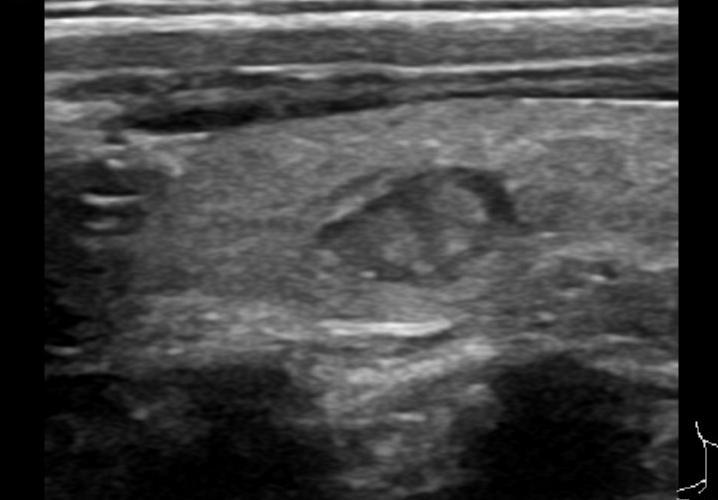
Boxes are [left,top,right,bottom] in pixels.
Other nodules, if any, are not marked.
This is a B-mode ultrasound image of the thyroid gland.
{"nodules": [{"box": [305,163,530,295]}], "biopsy": "malignant"}